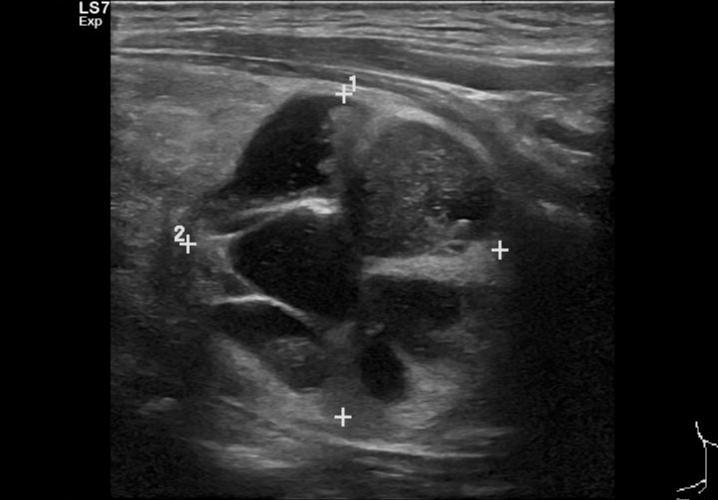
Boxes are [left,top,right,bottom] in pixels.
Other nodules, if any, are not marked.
Ultrasound of the thyroid gland, two-dimensional grey-scale view.
Benign nodule (biopsy-confirmed): [184,93,495,418].